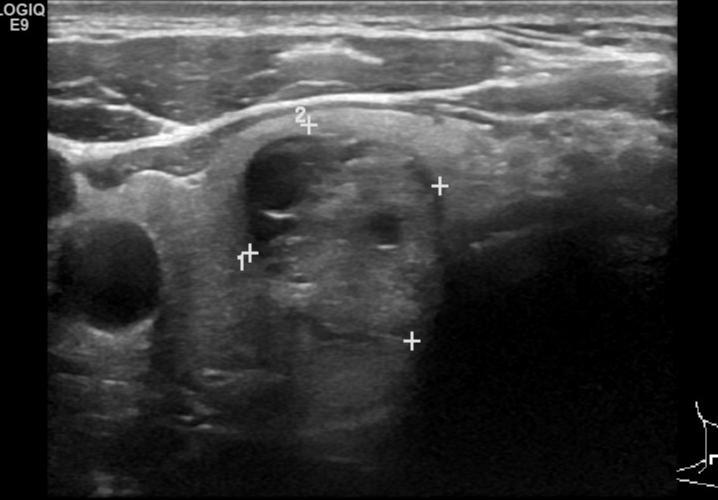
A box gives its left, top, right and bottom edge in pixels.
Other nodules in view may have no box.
Ultrasound of the thyroid gland, two-dimensional grey-scale view.
Nodule: [247, 130, 443, 341]
Biopsy result: benign